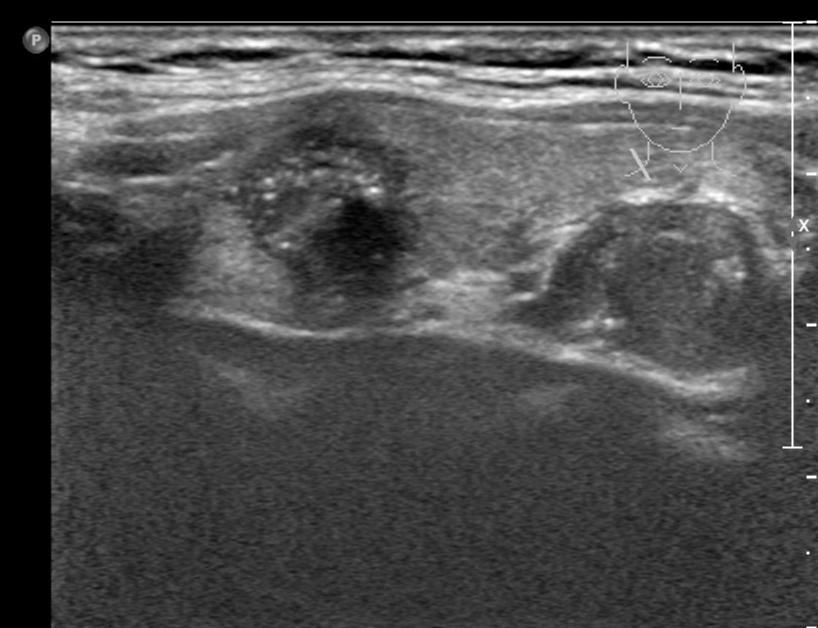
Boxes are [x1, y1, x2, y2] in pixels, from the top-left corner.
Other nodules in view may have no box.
Neck ultrasound showing the thyroid, grey scale.
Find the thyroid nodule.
The nodule is at [235, 115, 421, 298].
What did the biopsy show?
Malignant.